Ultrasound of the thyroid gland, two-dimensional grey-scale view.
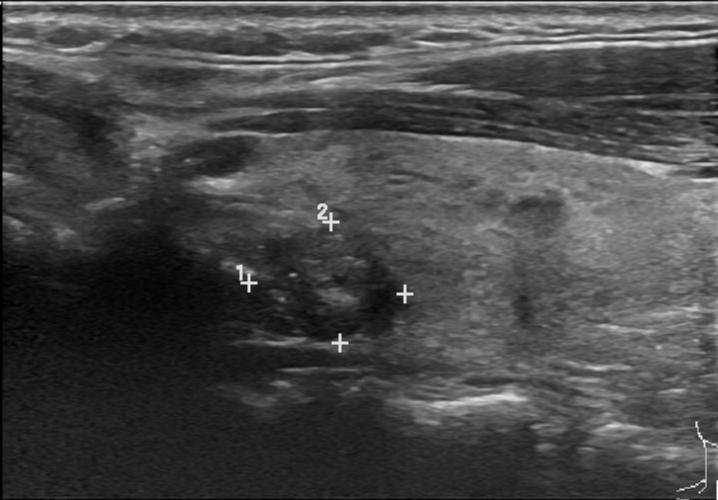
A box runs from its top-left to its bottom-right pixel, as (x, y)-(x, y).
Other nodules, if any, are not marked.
Finding: A thyroid nodule is seen at (251, 223)-(406, 341).
Outcome: Malignant.